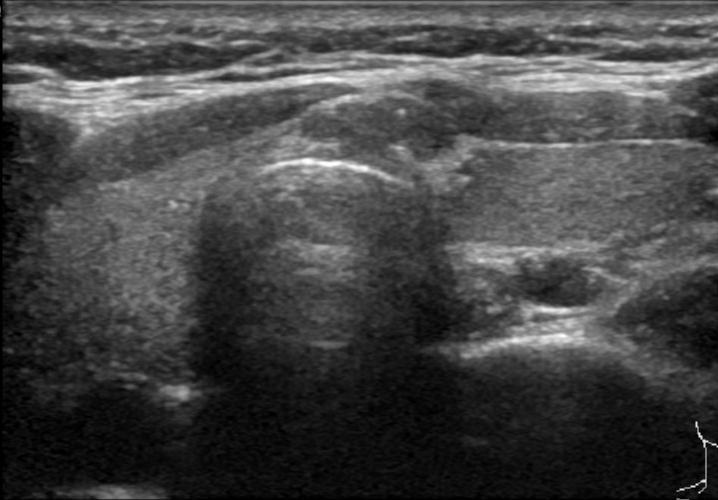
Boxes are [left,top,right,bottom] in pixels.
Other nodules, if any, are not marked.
B-mode ultrasound of the thyroid.
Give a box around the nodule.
[293,82,466,179]
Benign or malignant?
It was malignant on biopsy.